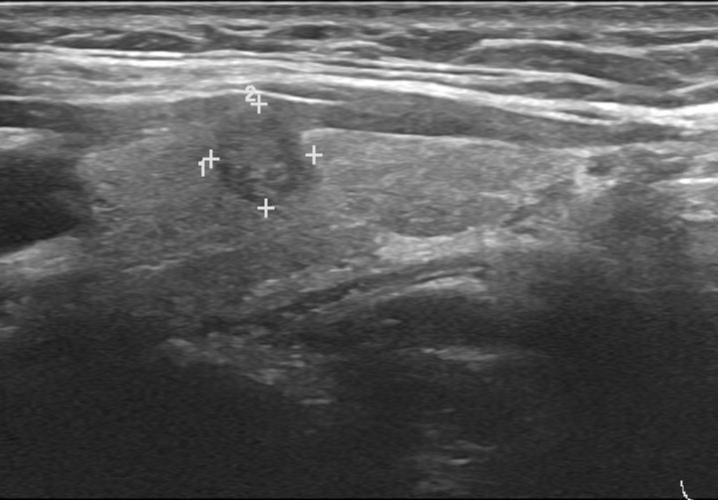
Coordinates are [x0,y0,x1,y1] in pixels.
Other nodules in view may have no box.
Grey-scale thyroid ultrasound image.
{"nodules": [{"box": [213,105,311,202]}], "biopsy": "malignant"}